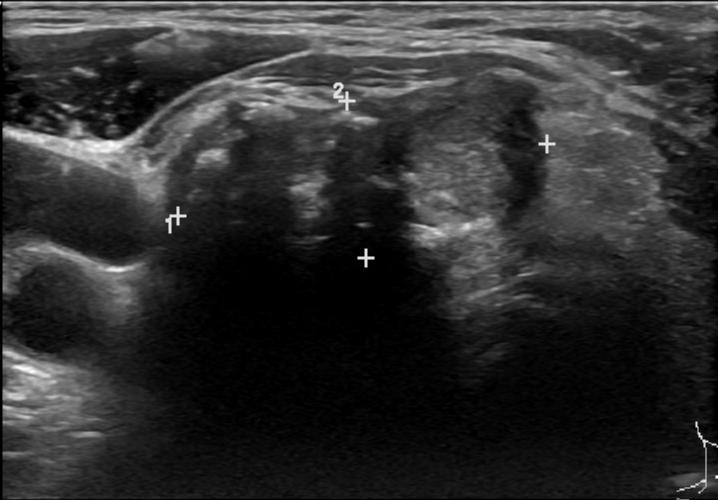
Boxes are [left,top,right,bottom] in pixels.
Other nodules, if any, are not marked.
B-mode thyroid ultrasound.
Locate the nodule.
The nodule is at [169,80,550,260].
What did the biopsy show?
Malignant.